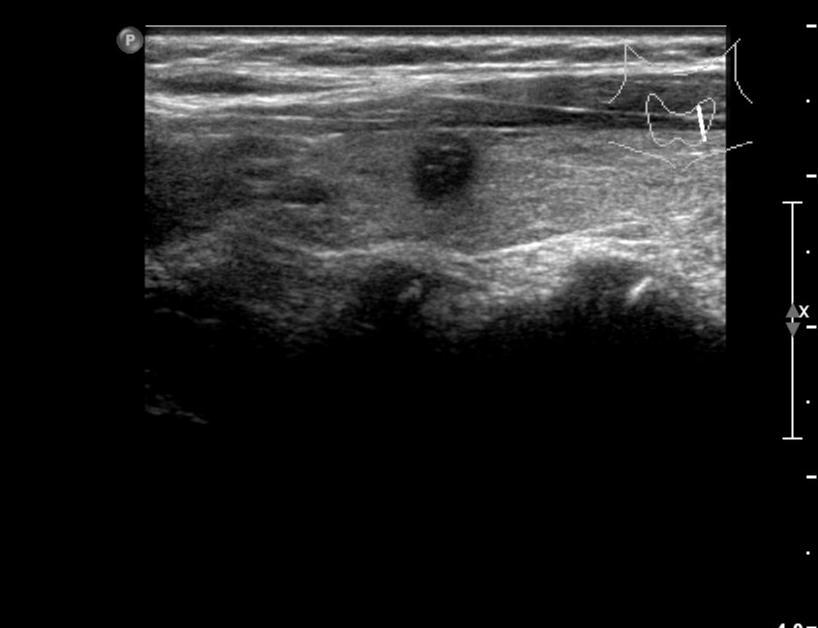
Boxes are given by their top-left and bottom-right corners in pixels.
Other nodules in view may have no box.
Thyroid sonogram, B-mode.
The nodule is at (406,121) to (479,214). Biopsy showed it to be malignant.